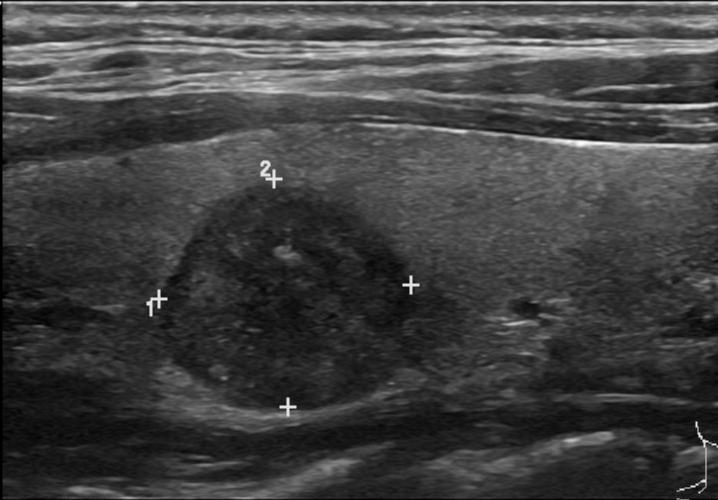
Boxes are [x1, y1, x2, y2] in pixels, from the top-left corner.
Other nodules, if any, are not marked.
Neck ultrasound showing the thyroid, grey scale.
A thyroid nodule is seen at [157, 179, 412, 408]. Its width is about a third of the image's. Biopsy confirmed a malignant nodule.